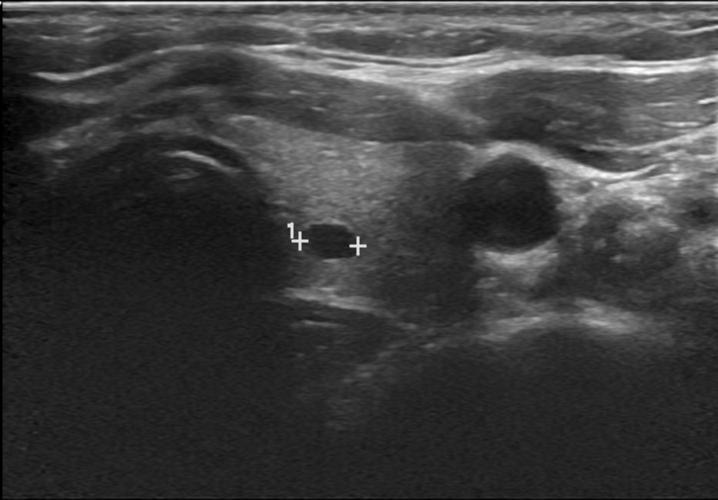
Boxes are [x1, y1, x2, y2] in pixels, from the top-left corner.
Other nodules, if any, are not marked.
Thyroid sonogram, B-mode.
Finding: A nodule lies at [307, 215, 352, 267].
Outcome: Benign.